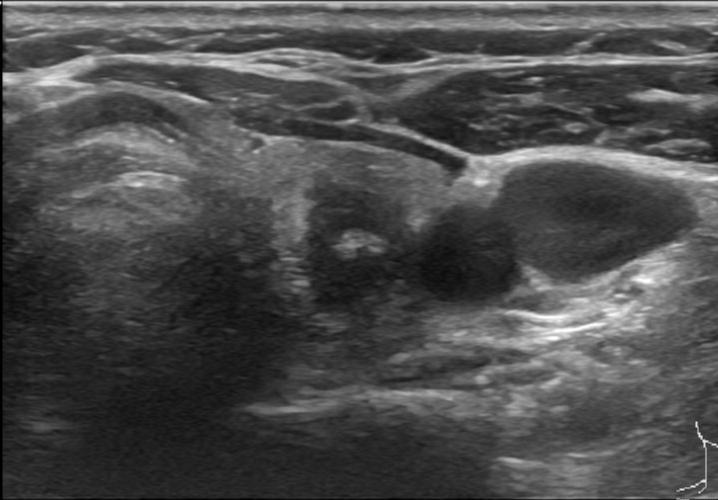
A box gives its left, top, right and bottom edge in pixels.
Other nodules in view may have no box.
Thyroid sonogram, B-mode.
{"nodules": [{"box": [290, 163, 424, 324]}], "biopsy": "malignant"}